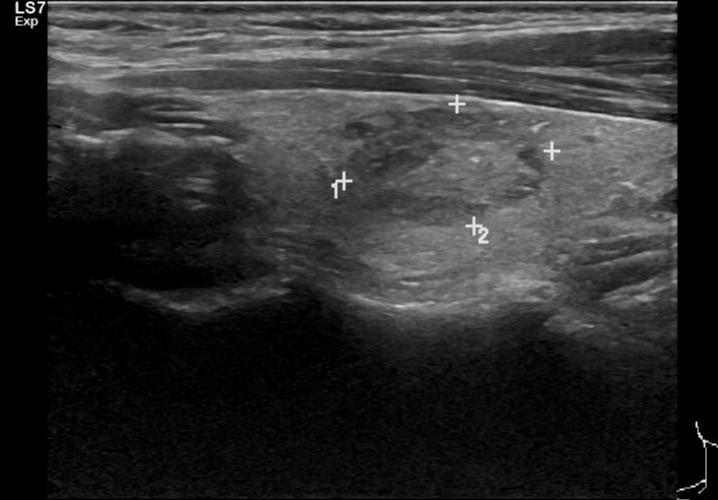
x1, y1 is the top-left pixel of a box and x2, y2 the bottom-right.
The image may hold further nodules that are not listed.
Neck ultrasound showing the thyroid, grey scale.
Findings: A nodule lies at (x1=341 y1=106 x2=541 y2=227).
Pathology: Benign.